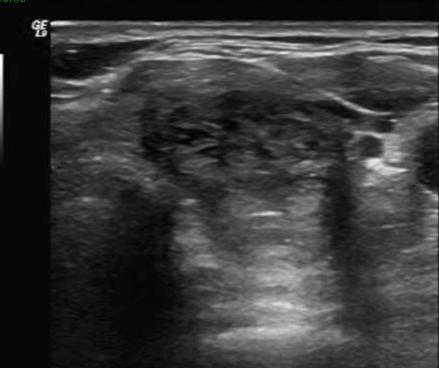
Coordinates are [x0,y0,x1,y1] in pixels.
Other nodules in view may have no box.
B-mode thyroid ultrasound.
biopsy: benign
nodule box: [131,75,365,264]